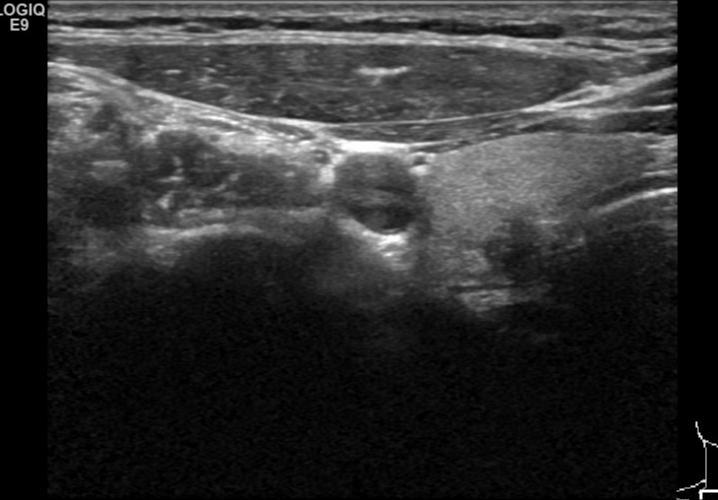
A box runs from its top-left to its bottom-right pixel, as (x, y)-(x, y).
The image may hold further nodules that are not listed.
Thyroid sonogram, B-mode.
Findings: There is a thyroid nodule at (476, 199)-(562, 301).
Pathology: Malignant nodule.